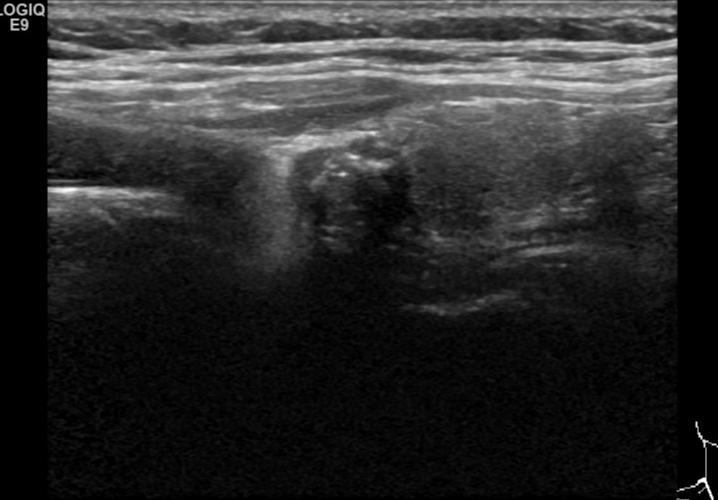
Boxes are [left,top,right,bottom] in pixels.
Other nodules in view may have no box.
Grey-scale thyroid ultrasound image.
At [282,131,421,244] there is a thyroid nodule that proved malignant on biopsy. It spans about a fifth of the image width.